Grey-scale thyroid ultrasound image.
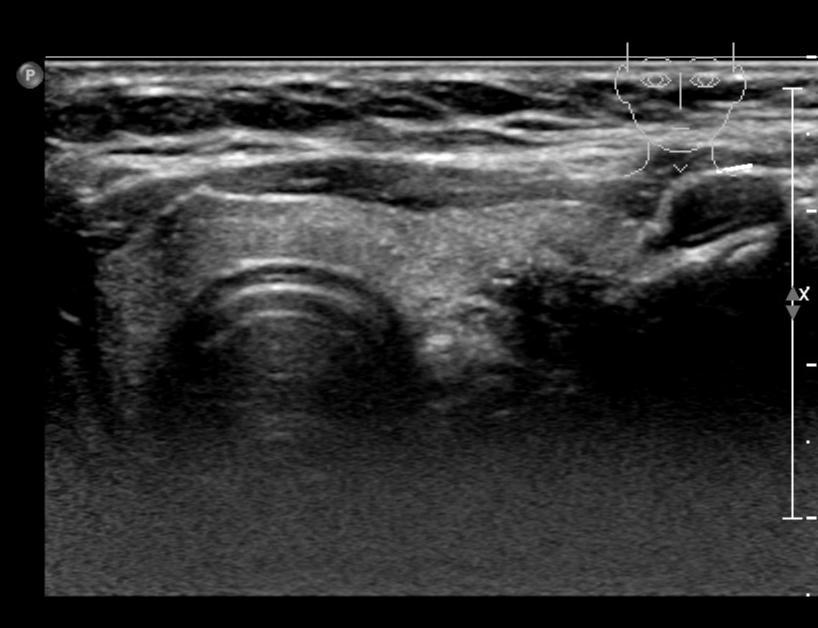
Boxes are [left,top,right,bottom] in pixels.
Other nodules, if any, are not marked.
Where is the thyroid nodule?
The nodule is at [480,241,628,367].
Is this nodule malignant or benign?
Biopsy showed a malignant nodule.